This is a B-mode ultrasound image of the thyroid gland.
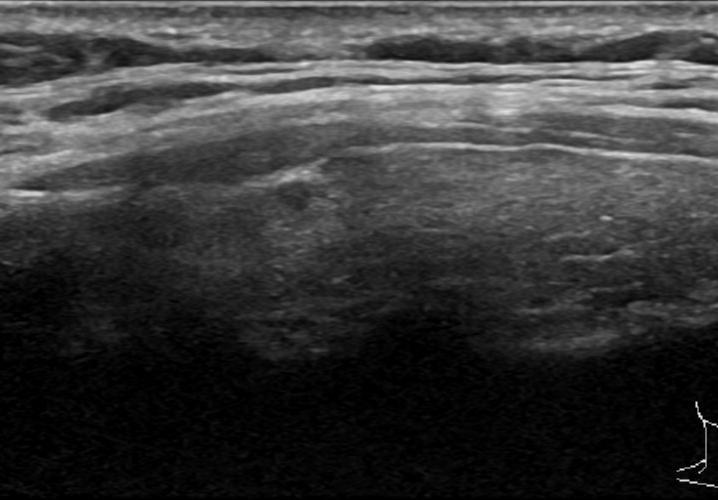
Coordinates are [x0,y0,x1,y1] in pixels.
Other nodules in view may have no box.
Biopsy-proven benign nodule at [272,170,313,218].